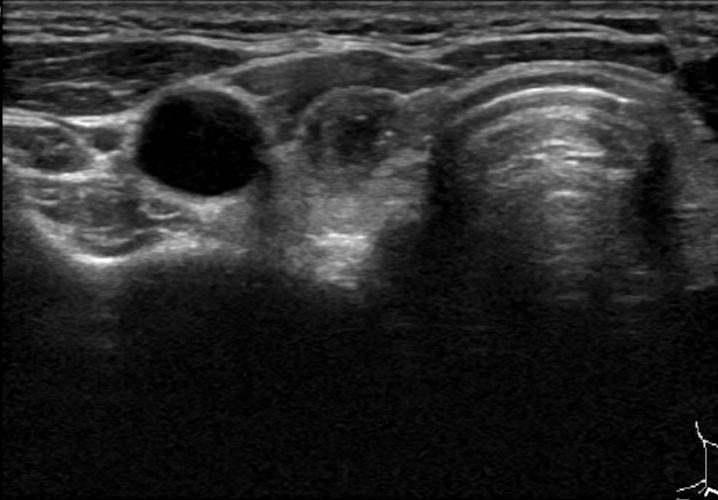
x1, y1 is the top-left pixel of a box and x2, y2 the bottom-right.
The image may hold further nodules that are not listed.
B-mode thyroid ultrasound.
At (x1=293 y1=77 x2=413 y2=187) there is a thyroid nodule that proved malignant on biopsy. Its width is about a sixth of the image's.